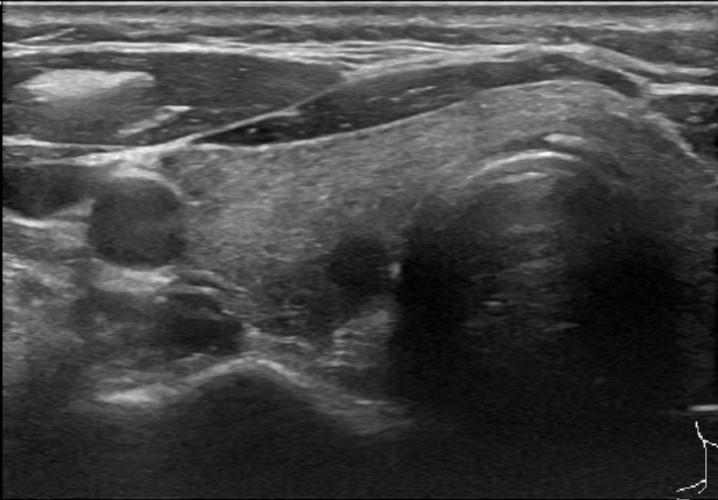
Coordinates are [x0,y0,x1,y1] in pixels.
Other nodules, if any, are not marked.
B-mode ultrasound of the thyroid.
Malignant nodule (biopsy-confirmed): [316,224,400,314]. It spans about an eighth of the image width.